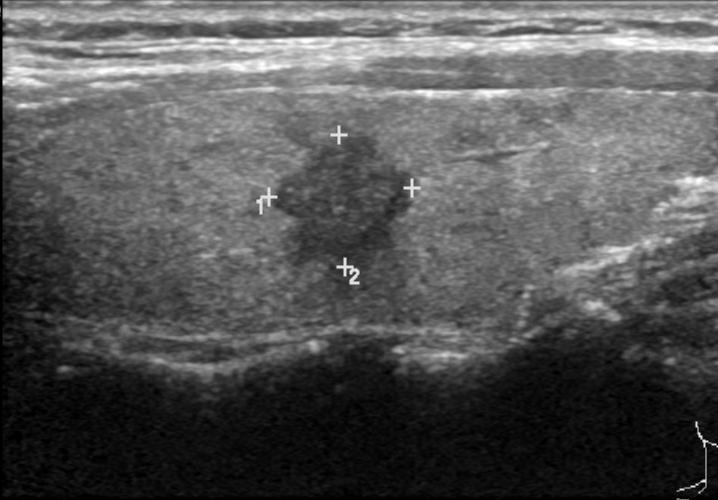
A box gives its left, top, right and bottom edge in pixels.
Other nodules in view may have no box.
Still image from a thyroid ultrasound examination.
{"nodules": [{"box": [266, 131, 413, 267]}], "biopsy": "malignant"}